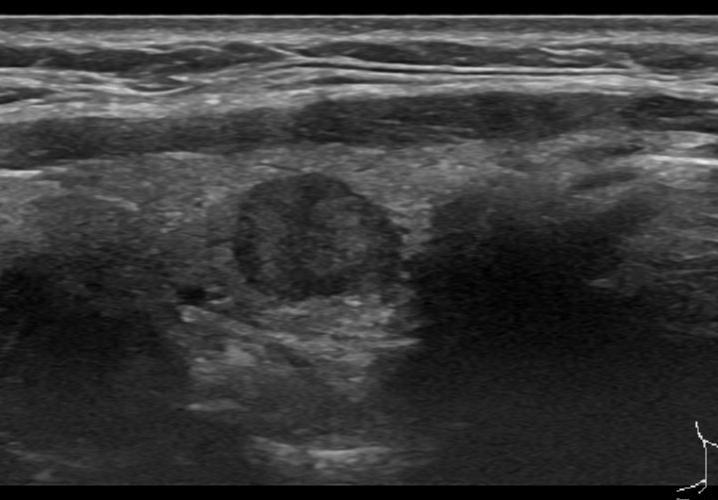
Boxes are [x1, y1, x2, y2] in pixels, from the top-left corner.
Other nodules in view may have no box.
Thyroid sonogram, B-mode.
Pathology: malignant
Location: [221, 159, 413, 325]